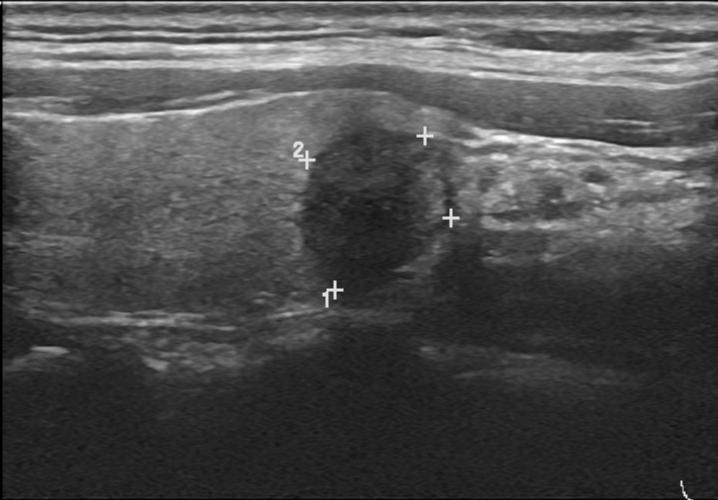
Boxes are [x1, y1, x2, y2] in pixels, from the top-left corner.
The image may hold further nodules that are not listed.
This is a B-mode ultrasound image of the thyroid gland.
{"nodules": [{"box": [300, 119, 448, 278]}], "biopsy": "malignant"}